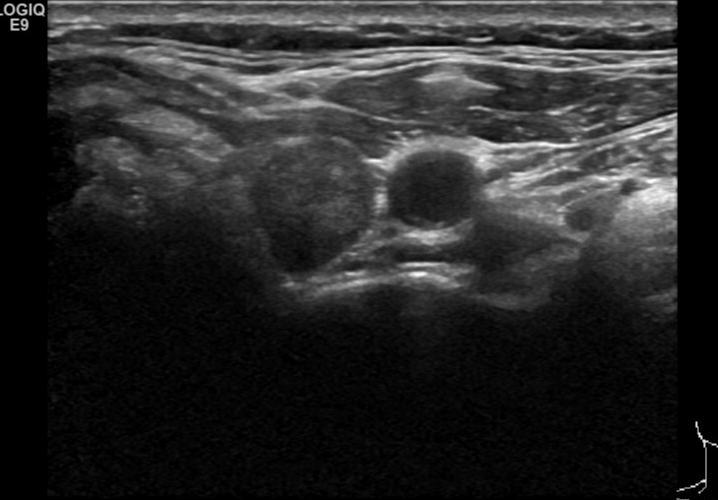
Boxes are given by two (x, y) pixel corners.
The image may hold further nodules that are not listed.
Grey-scale thyroid ultrasound image.
Ultrasound: A nodule lies at (259, 134)-(378, 283). It spans about a sixth of the image width.
Biopsy: Malignant.